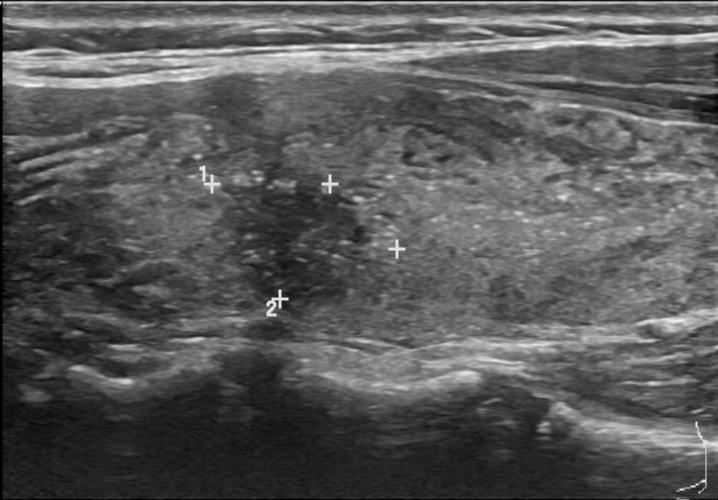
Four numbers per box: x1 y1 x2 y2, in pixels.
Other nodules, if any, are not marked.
Ultrasound of the thyroid gland, two-dimensional grey-scale view.
nodule box: (209 176 376 298)
biopsy: malignant